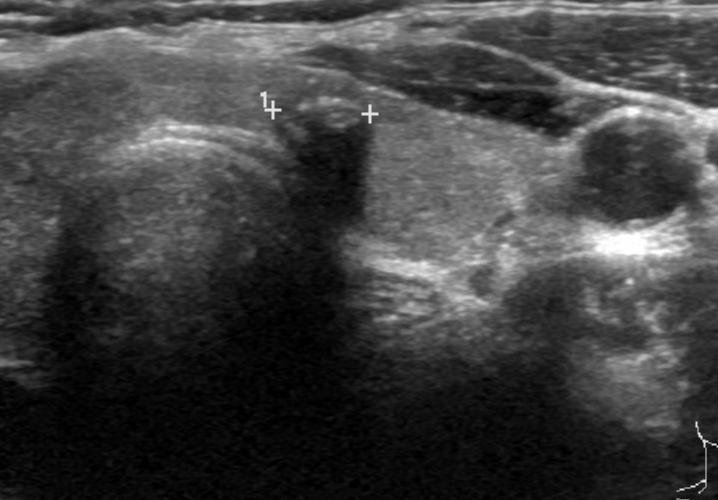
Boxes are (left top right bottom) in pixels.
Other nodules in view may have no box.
Still image from a thyroid ultrasound examination.
A thyroid nodule occupies (281 86 368 140). It was malignant on biopsy.